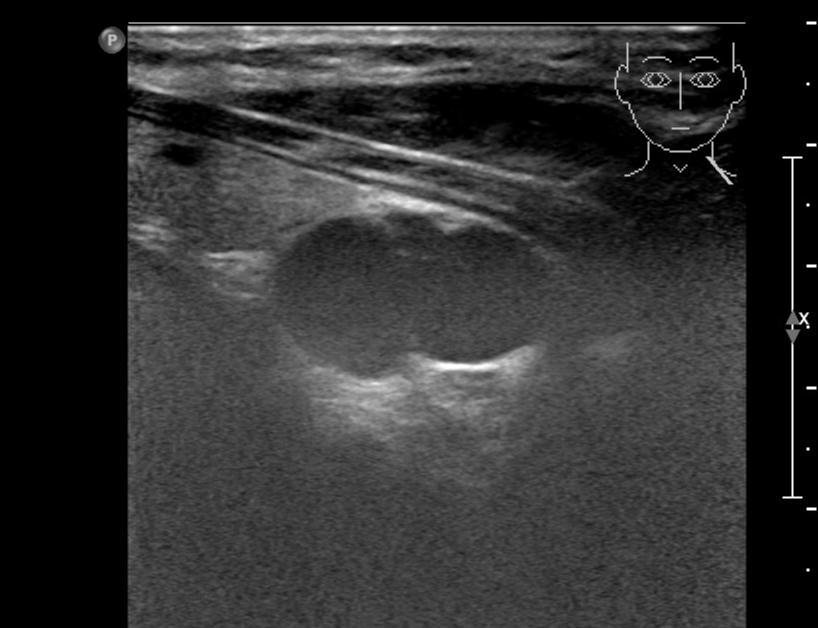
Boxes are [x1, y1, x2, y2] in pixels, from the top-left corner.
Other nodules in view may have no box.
Still image from a thyroid ultrasound examination.
At [253, 193, 565, 377] there is a thyroid nodule that proved benign on biopsy.